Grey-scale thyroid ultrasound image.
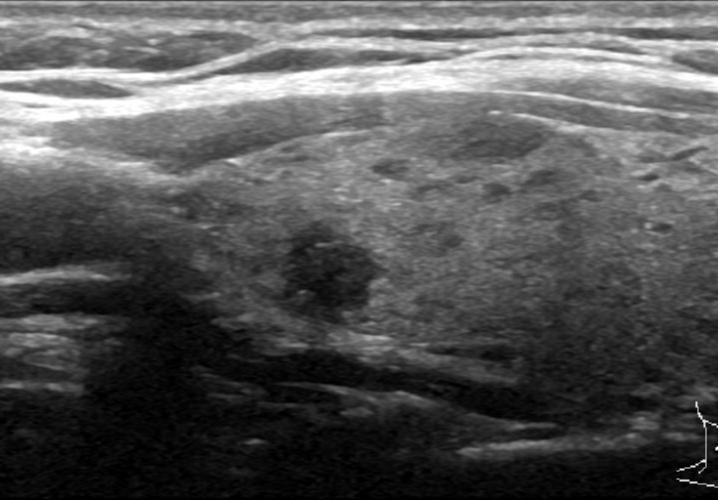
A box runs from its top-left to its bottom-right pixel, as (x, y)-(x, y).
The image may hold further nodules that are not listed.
FINDINGS
Thyroid nodule at (278, 211)-(384, 324).
BIOPSY
Malignant.